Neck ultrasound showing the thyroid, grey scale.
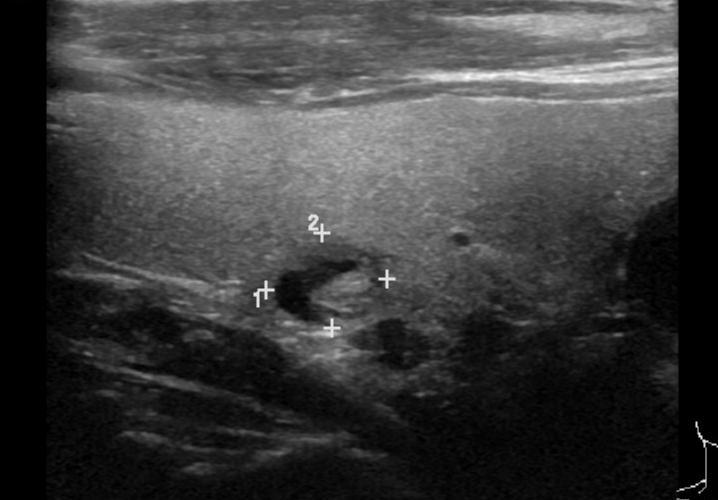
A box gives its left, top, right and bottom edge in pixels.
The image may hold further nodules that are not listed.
Thyroid nodule at [271, 243, 381, 327]. Benign on biopsy.